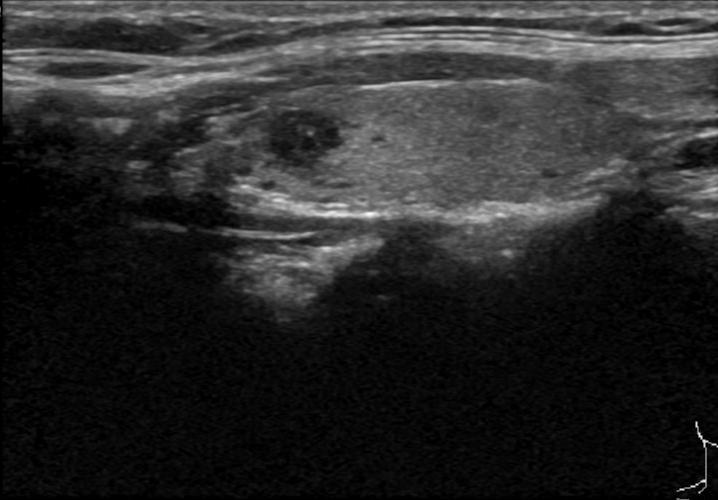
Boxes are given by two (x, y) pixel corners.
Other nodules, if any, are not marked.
B-mode thyroid ultrasound.
At (255, 95)-(349, 172) there is a thyroid nodule that proved malignant on biopsy. Its width is about an eighth of the image's.